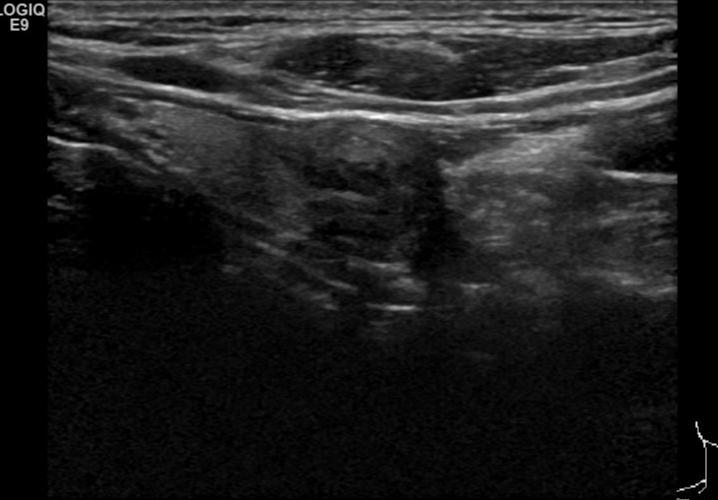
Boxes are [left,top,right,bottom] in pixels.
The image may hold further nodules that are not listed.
B-mode ultrasound of the thyroid.
Benign nodule (biopsy-confirmed): [267,116,465,270].